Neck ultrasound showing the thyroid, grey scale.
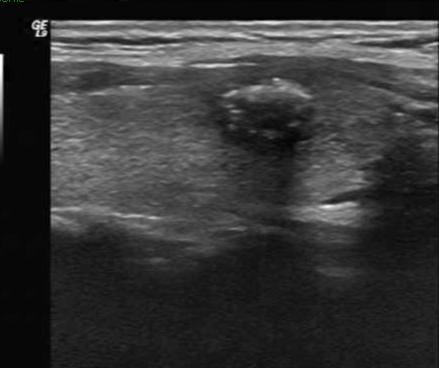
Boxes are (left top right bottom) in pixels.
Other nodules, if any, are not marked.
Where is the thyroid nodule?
At (209 78 325 155).
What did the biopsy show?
It was malignant on biopsy.